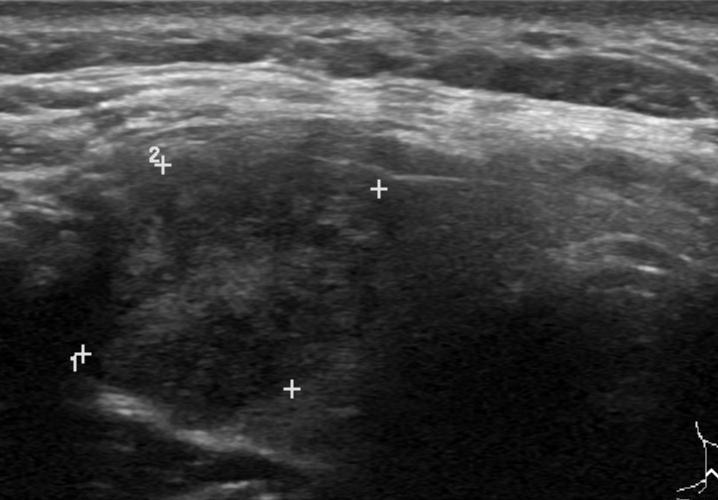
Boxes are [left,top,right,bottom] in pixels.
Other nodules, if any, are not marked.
Thyroid sonogram, B-mode.
Finding: The nodule is at [54,154,386,426].
Outcome: Malignant nodule.